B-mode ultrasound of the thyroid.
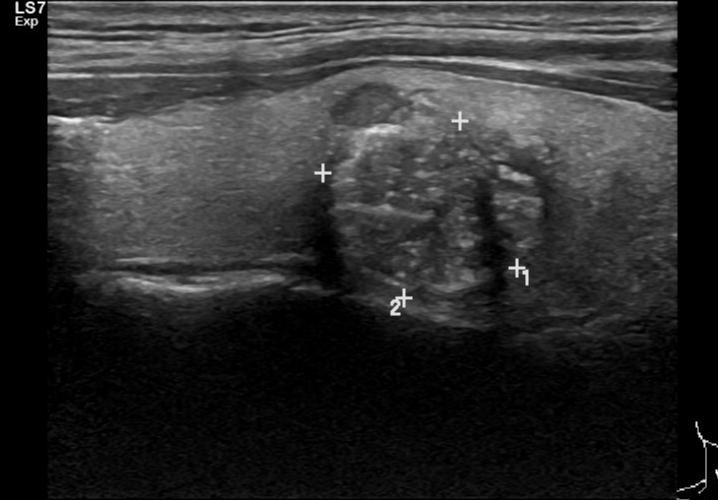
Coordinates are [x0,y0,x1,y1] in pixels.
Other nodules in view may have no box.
At [326,119,549,295] there is a thyroid nodule that proved malignant on biopsy.